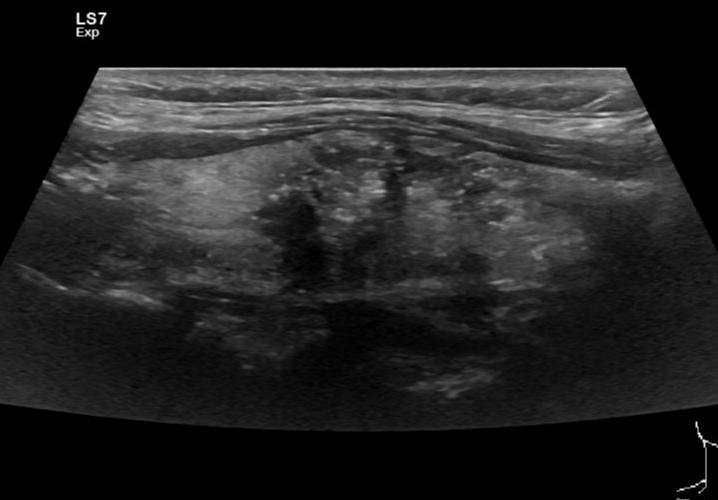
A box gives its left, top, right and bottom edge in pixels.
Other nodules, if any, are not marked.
Grey-scale thyroid ultrasound image.
nodule box: [252, 127, 522, 291]
biopsy: malignant